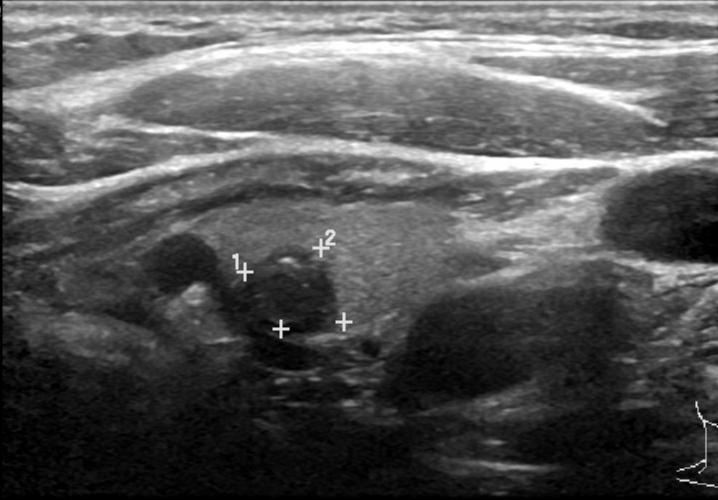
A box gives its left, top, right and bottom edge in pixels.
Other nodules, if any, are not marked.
Neck ultrasound showing the thyroid, grey scale.
Malignant nodule (biopsy-confirmed): [243, 247, 339, 336].